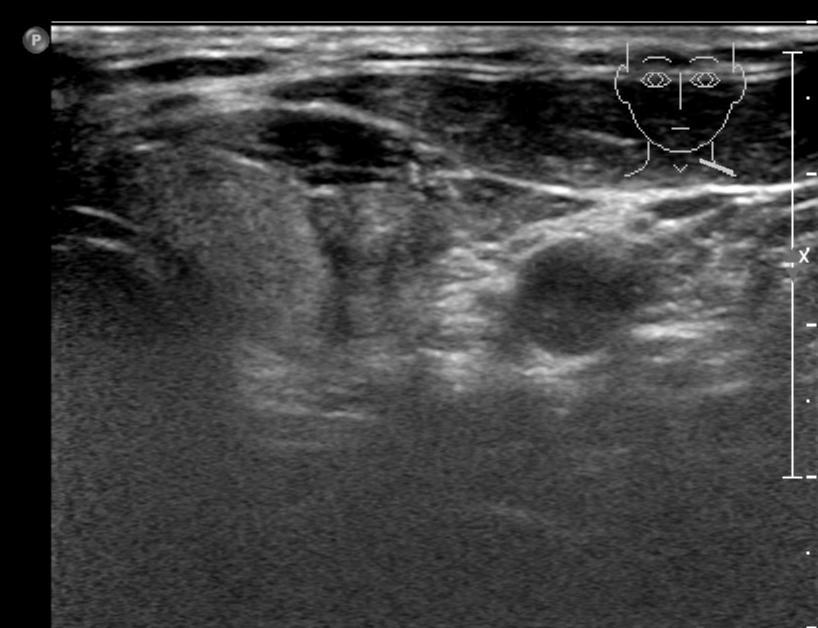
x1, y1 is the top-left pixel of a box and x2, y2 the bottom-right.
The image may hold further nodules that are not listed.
This is a B-mode ultrasound image of the thyroid gland.
A thyroid nodule occupies (x1=298 y1=171 x2=471 y2=293). Its width is about a fifth of the image's. Biopsy confirmed a malignant nodule.